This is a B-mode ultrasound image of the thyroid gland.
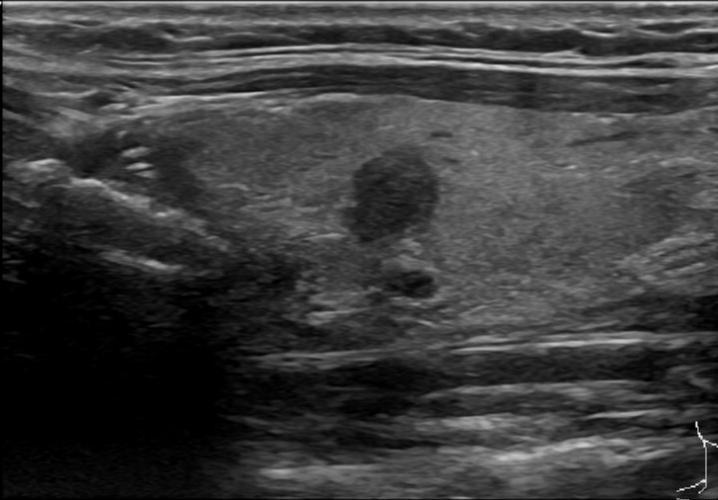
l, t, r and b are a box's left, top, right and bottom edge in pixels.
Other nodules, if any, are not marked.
At (l=345, t=137, r=442, b=252) there is a thyroid nodule that proved malignant on biopsy.